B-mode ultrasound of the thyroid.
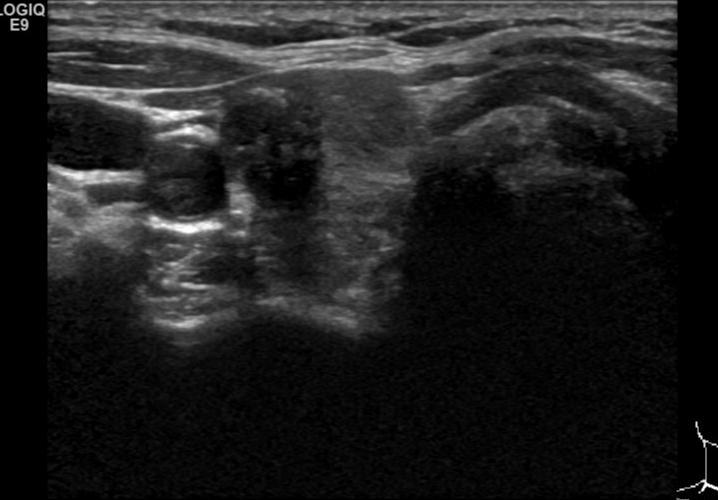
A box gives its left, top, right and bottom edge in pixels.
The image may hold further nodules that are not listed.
A malignant thyroid nodule, confirmed by biopsy, at [213, 85, 332, 224].